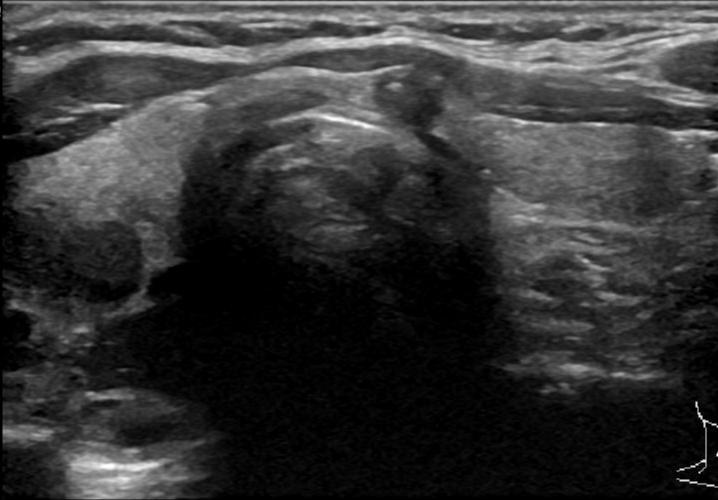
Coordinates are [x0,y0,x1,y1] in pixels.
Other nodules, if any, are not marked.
This is a B-mode ultrasound image of the thyroid gland.
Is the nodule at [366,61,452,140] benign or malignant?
Malignant on biopsy.